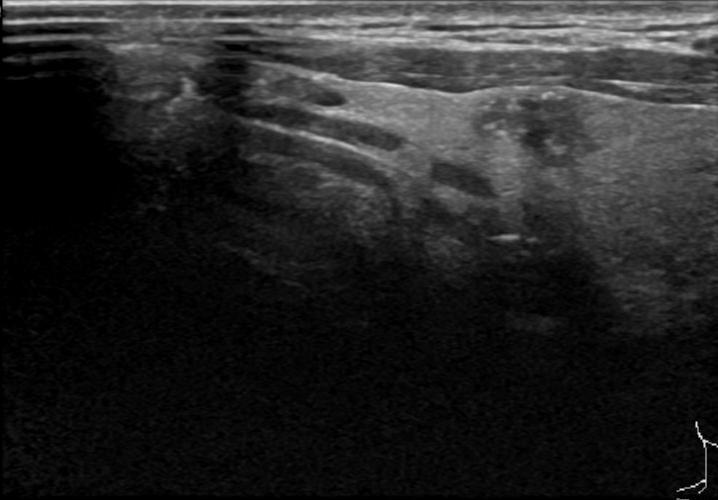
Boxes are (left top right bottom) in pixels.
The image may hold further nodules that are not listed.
This is a B-mode ultrasound image of the thyroid gland.
A malignant thyroid nodule, confirmed by biopsy, at (470 82 615 166).